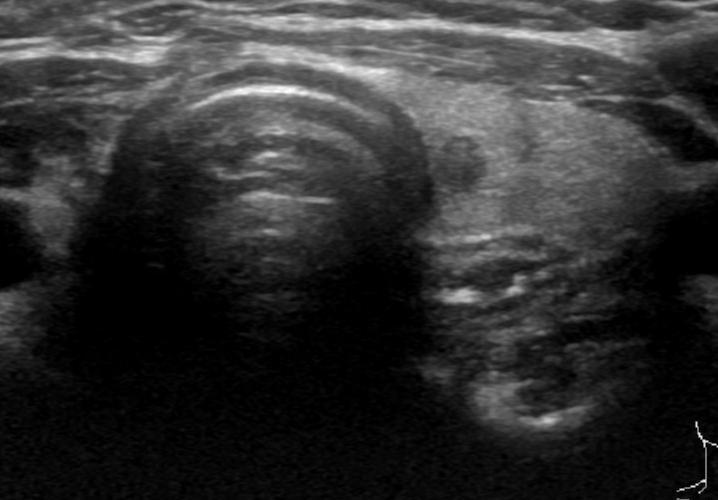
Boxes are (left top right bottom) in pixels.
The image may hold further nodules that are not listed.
Neck ultrasound showing the thyroid, grey scale.
At (426 125 496 204) there is a thyroid nodule that proved malignant on biopsy.